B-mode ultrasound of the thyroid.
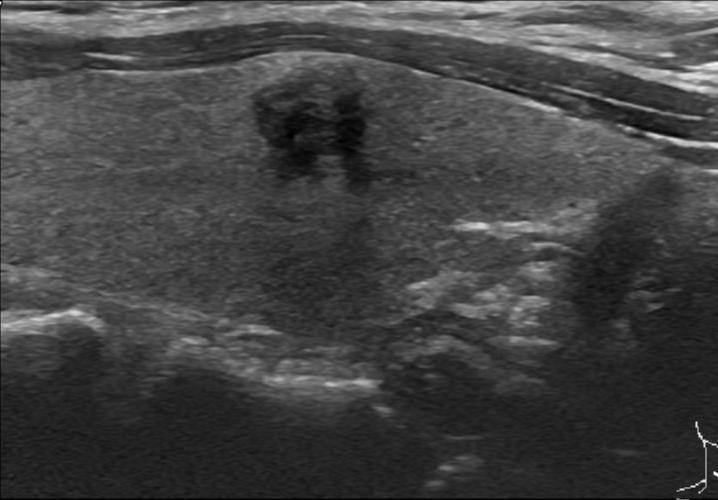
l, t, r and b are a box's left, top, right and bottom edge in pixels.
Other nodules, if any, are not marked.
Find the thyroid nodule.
(l=239, t=49, r=381, b=167)
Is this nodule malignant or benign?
It was malignant on biopsy.